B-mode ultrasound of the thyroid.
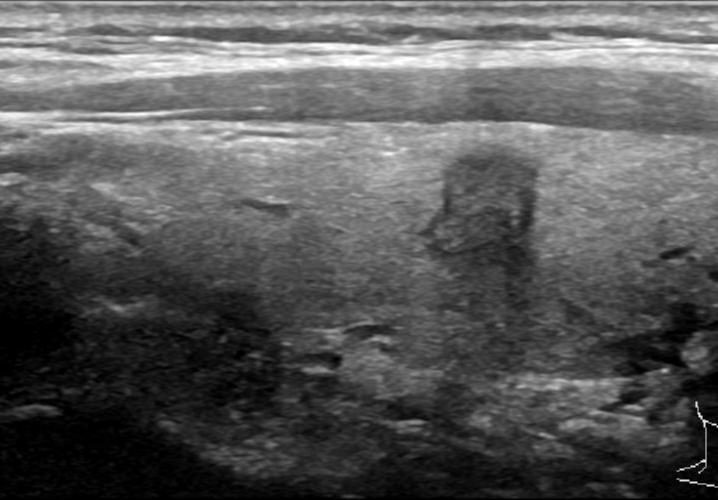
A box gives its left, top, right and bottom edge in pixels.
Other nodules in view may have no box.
Thyroid nodule at [426, 140, 545, 264]. Biopsy result: malignant.